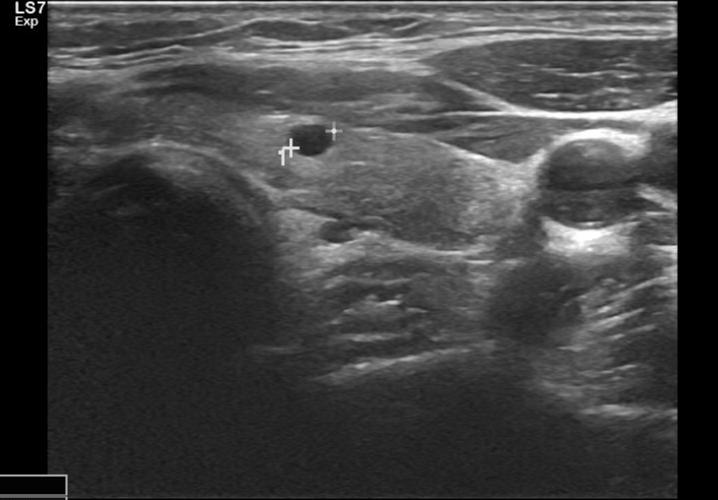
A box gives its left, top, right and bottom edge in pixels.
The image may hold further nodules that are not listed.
Grey-scale thyroid ultrasound image.
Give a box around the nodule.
At [289, 118, 334, 162].
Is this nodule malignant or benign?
Benign on biopsy.